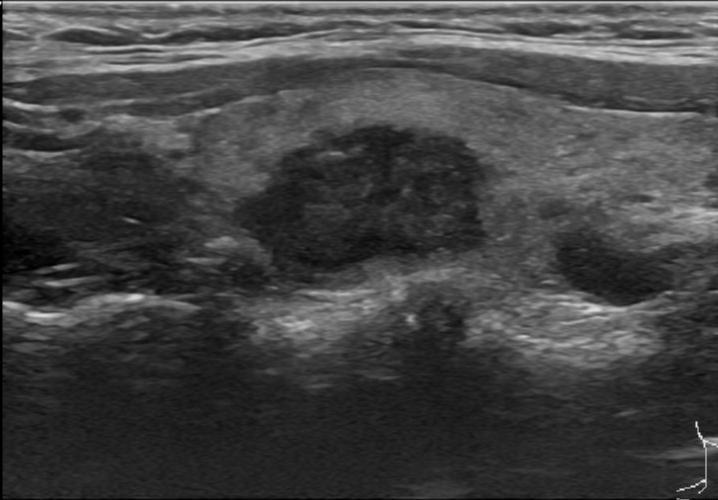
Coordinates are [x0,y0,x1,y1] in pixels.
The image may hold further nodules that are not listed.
B-mode ultrasound of the thyroid.
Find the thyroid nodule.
The nodule is at [228,109,507,282].
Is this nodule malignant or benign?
It was malignant on biopsy.